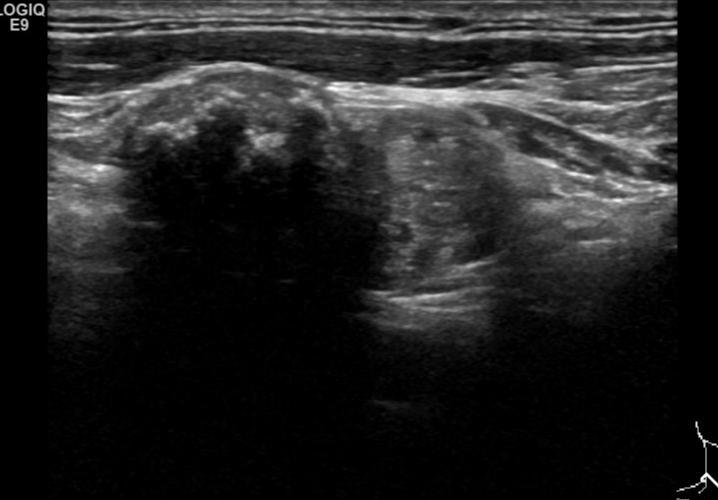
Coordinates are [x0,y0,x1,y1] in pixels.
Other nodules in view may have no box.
Grey-scale thyroid ultrasound image.
{"nodules": [{"box": [119,73,529,311]}], "biopsy": "malignant"}